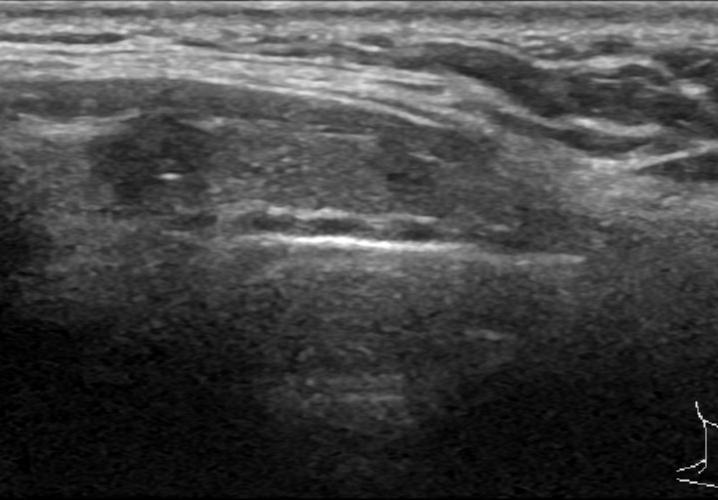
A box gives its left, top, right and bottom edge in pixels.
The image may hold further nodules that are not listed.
Thyroid sonogram, B-mode.
{"nodules": [{"box": [86, 113, 211, 207]}], "biopsy": "malignant"}